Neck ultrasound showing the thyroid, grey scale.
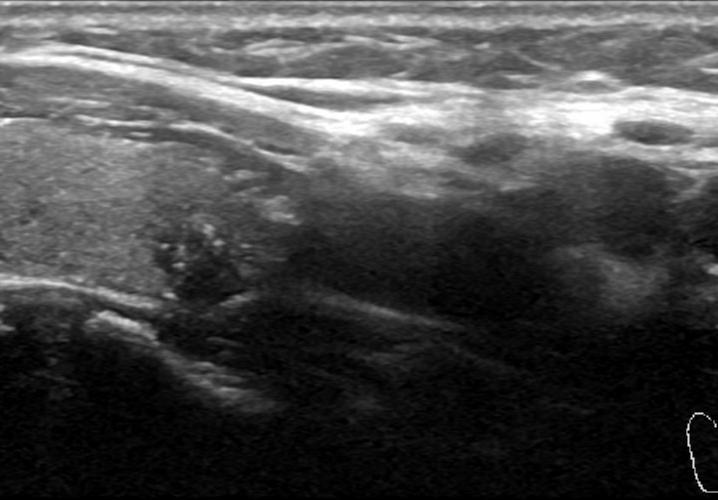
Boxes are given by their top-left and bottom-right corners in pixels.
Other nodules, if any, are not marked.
Ultrasound: A thyroid nodule is seen at (148,211) to (259,313).
Biopsy: Malignant.